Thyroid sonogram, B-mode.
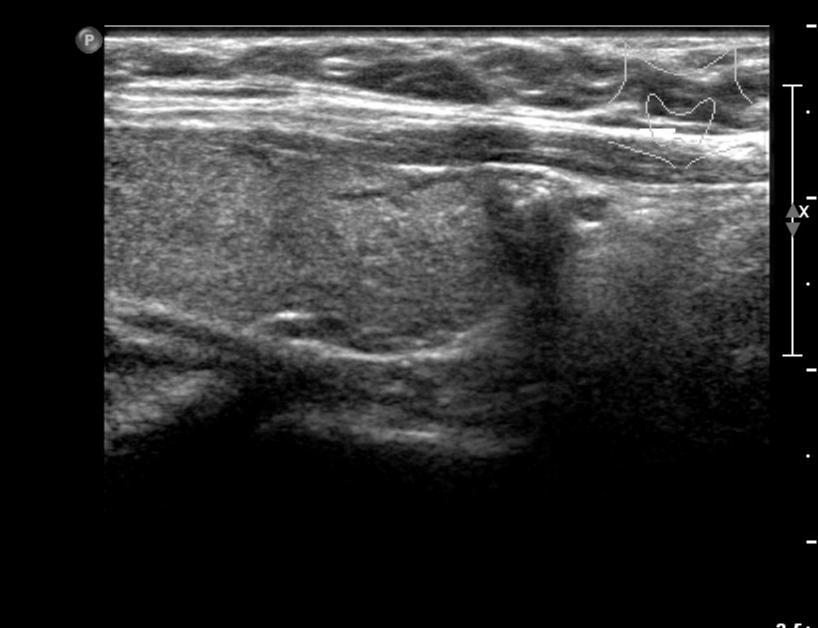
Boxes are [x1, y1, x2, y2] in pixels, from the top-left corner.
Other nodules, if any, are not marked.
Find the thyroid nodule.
[481, 167, 572, 237]
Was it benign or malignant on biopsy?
It was malignant on biopsy.